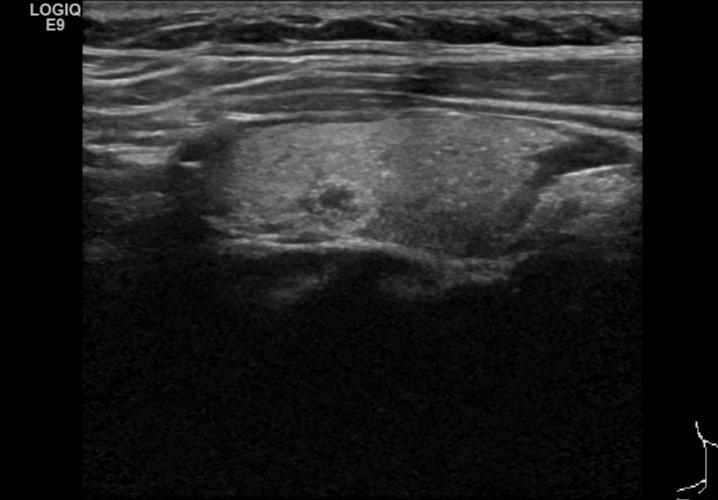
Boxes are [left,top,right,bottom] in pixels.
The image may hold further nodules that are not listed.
Neck ultrasound showing the thyroid, grey scale.
A nodule lies at [297,166,370,237]. The biopsy-confirmed diagnosis is malignant.